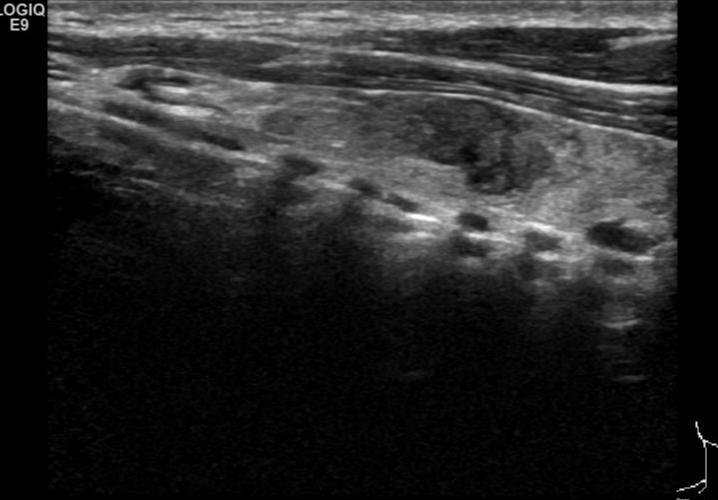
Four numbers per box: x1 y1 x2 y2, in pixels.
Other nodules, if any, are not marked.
Still image from a thyroid ultrasound examination.
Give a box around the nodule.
(382 83 559 204)
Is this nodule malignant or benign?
Malignant.